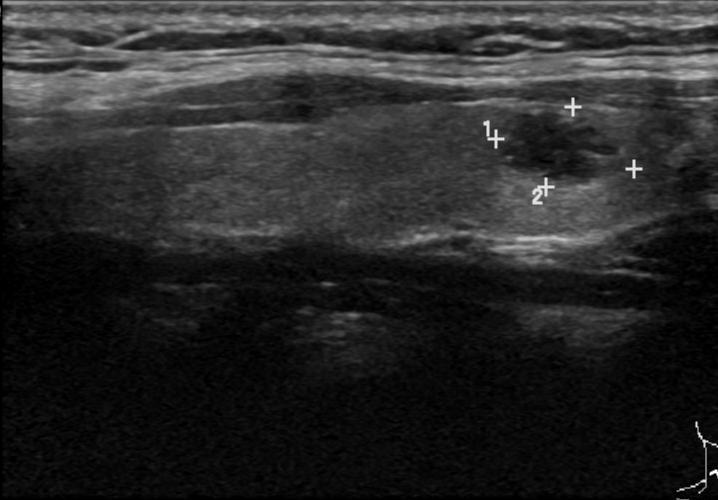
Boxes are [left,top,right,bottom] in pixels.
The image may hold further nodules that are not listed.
Neck ultrasound showing the thyroid, grey scale.
A thyroid nodule occupies [498,107,622,188]. Biopsy confirmed a malignant nodule.